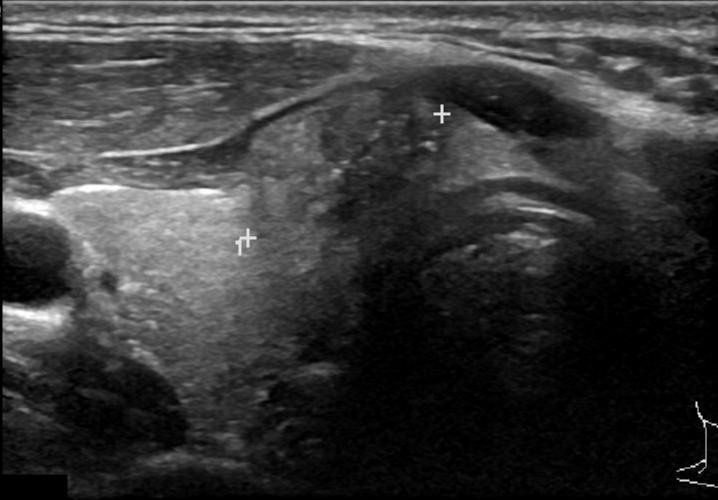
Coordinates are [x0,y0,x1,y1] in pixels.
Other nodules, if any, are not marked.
Still image from a thyroid ultrasound examination.
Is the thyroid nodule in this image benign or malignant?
Malignant on biopsy.
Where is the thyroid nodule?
[257,93,437,231]